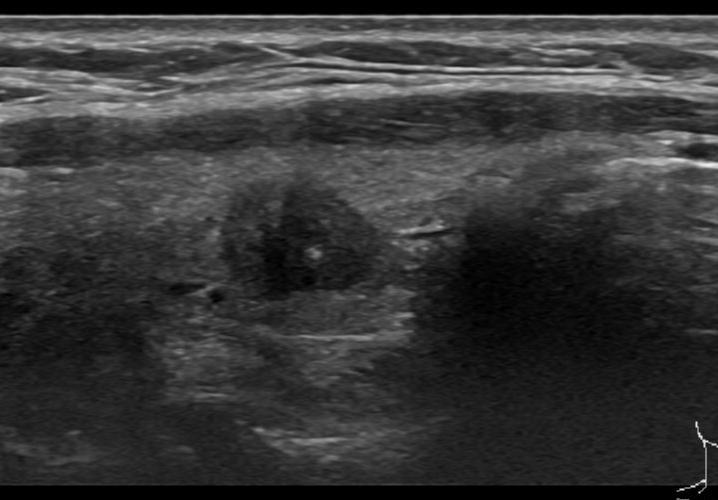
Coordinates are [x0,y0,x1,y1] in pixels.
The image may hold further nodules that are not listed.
Ultrasound of the thyroid gland, two-dimensional grey-scale view.
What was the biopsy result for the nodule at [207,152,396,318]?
Biopsy showed a malignant nodule.